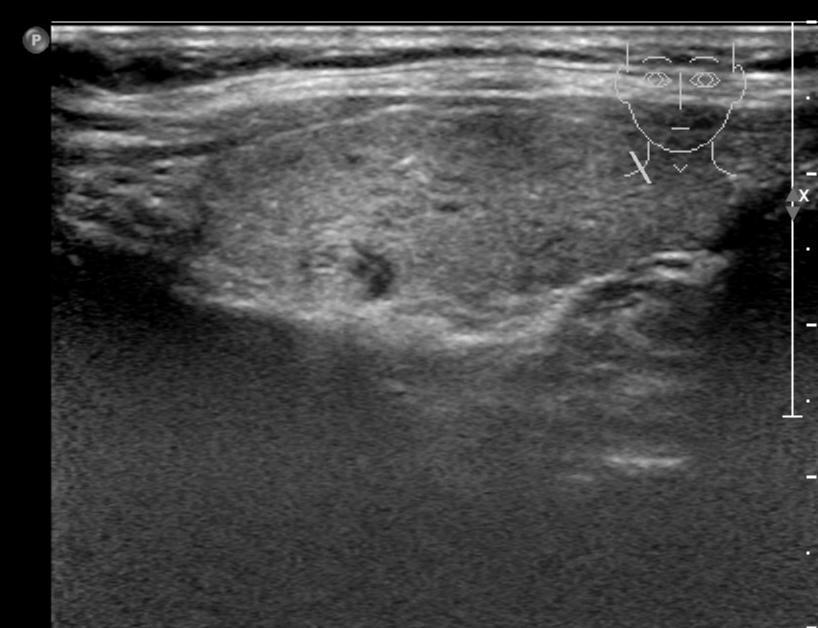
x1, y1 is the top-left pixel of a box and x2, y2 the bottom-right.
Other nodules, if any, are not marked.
B-mode ultrasound of the thyroid.
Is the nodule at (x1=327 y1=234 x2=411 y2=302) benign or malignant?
Benign.